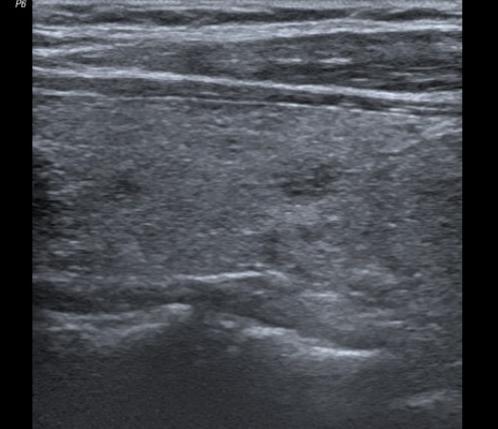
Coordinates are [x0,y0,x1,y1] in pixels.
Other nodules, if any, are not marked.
Neck ultrasound showing the thyroid, grey scale.
Thyroid nodule at [272,157,340,210]. Biopsy confirmed a benign nodule.